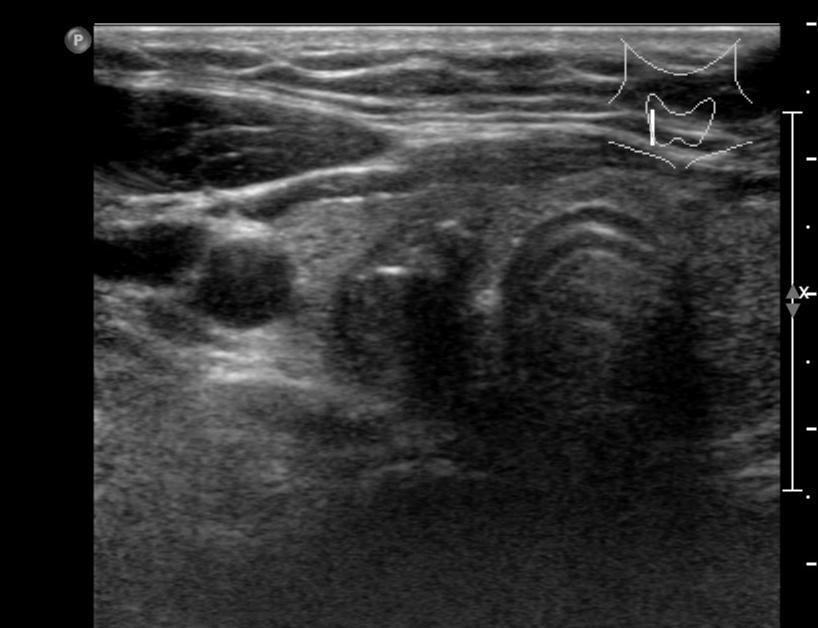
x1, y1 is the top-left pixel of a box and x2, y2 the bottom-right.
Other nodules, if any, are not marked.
This is a B-mode ultrasound image of the thyroid gland.
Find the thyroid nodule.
At (x1=306 y1=187 x2=512 y2=364).
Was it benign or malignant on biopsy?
Malignant.